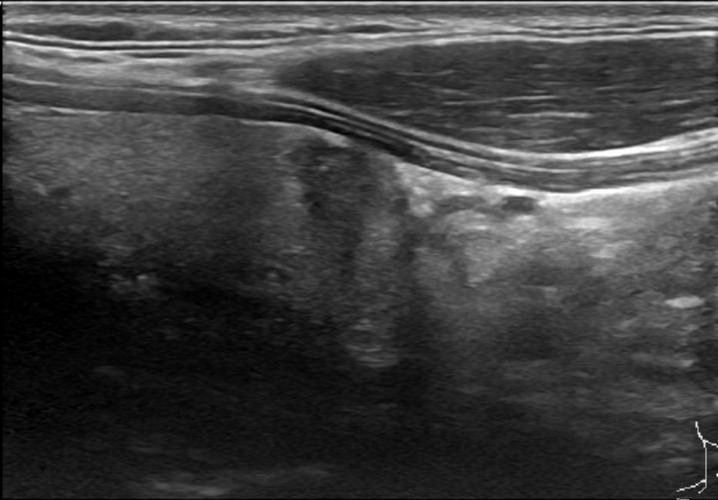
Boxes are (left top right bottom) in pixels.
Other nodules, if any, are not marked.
Grey-scale thyroid ultrasound image.
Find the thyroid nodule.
At (275 130 380 258).
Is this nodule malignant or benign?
Biopsy showed a malignant nodule.